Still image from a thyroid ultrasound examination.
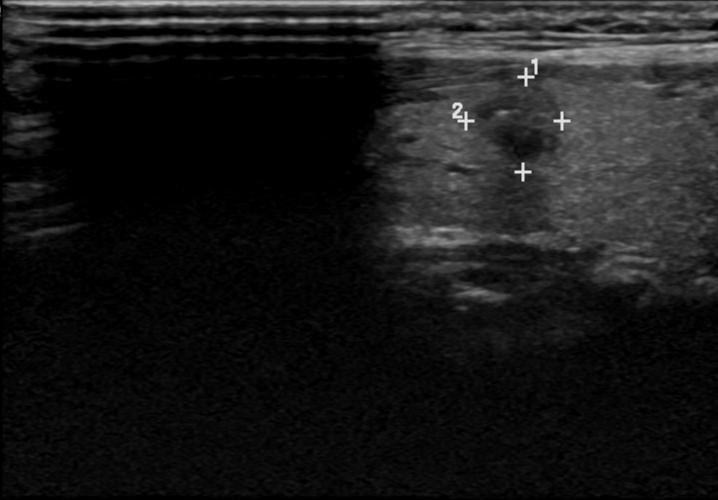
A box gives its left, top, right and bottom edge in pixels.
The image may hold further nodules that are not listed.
nodule box: [473, 78, 563, 164]
biopsy: malignant